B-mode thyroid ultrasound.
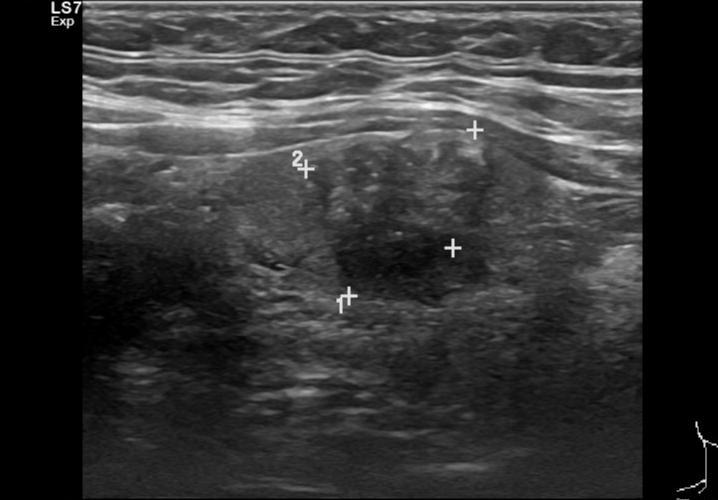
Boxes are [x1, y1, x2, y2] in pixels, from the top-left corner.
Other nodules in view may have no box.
Finding: A thyroid nodule occupies [308, 123, 506, 315]. It spans about a quarter of the image width.
Outcome: Malignant.